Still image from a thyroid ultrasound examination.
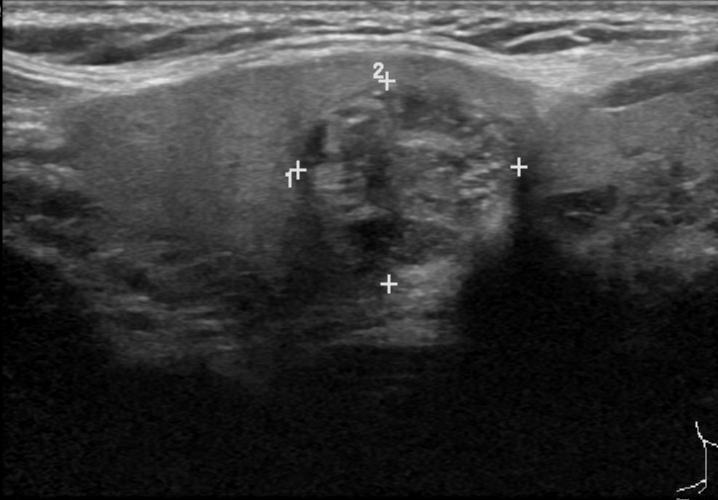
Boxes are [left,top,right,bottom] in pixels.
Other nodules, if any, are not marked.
Location: [295,94,517,280]
Pathology: malignant